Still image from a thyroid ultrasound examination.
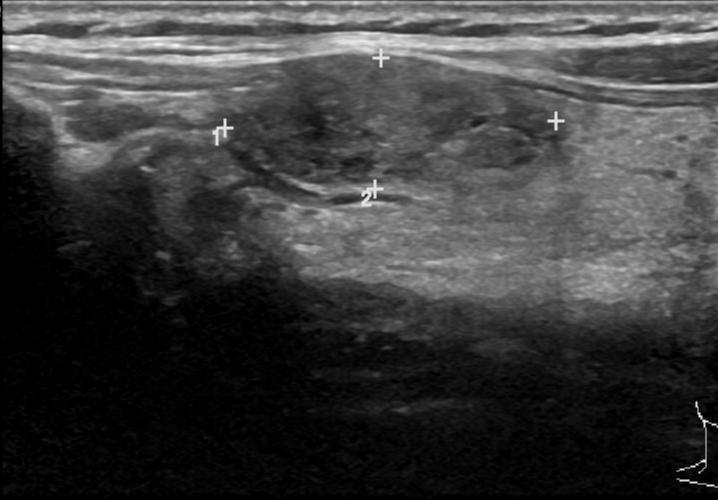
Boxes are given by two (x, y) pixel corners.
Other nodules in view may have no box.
Findings: A nodule lies at (225, 58)-(557, 203).
Pathology: Malignant nodule.